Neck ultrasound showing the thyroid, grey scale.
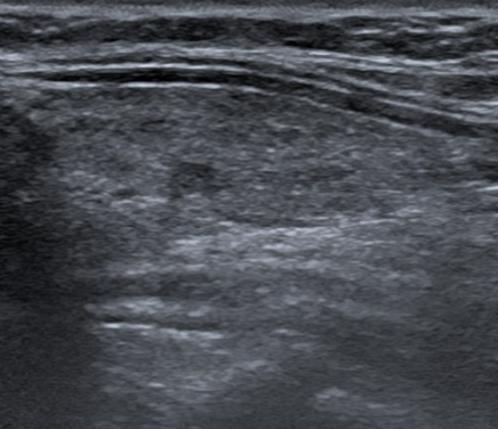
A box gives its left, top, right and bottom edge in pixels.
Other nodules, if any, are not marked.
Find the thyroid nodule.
At [155, 151, 227, 202].
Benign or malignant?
It was benign on biopsy.